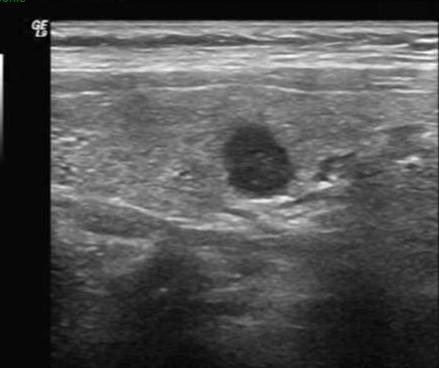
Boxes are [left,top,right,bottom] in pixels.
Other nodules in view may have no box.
Neck ultrasound showing the thyroid, grey scale.
A nodule lies at [219,117,299,206]. Its width is about a sixth of the image's. Biopsy confirmed a malignant nodule.